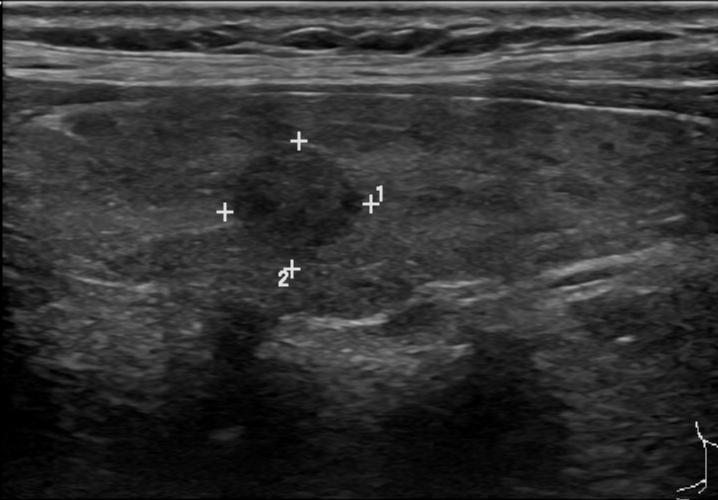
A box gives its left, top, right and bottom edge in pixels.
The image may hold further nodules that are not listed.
This is a B-mode ultrasound image of the thyroid gland.
nodule box: [229, 139, 360, 265]
biopsy: malignant